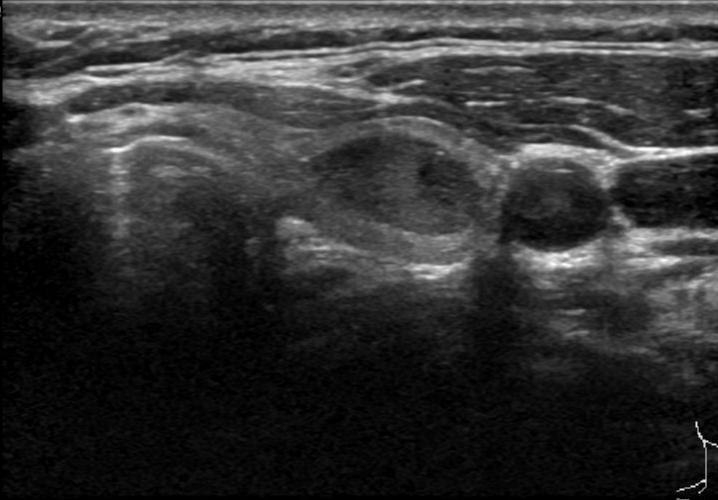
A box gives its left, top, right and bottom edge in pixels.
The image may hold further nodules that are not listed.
B-mode ultrasound of the thyroid.
Finding: The nodule is at [309, 124, 492, 250].
Outcome: Malignant nodule.